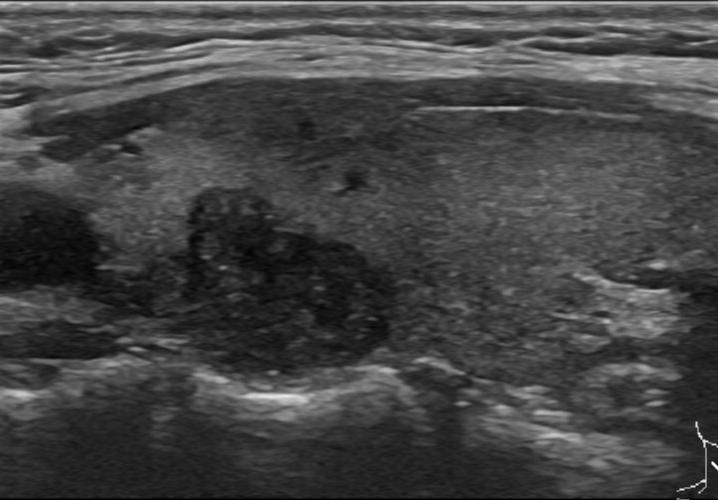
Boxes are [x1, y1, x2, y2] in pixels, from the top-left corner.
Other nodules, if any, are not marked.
B-mode thyroid ultrasound.
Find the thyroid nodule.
The nodule is at [157, 168, 409, 388].
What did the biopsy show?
Malignant on biopsy.